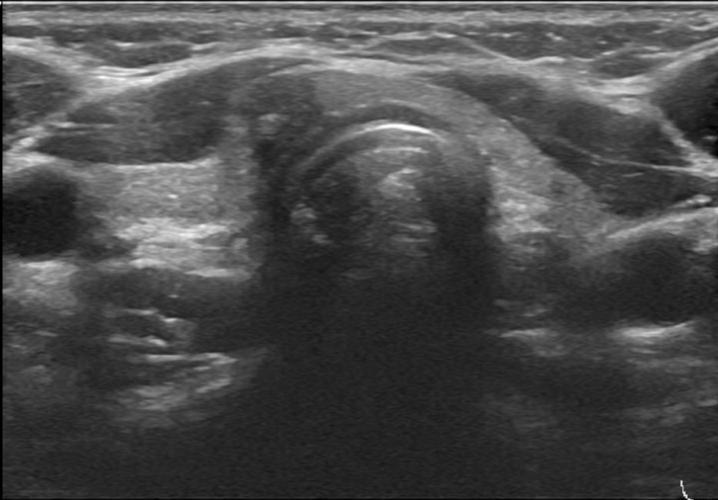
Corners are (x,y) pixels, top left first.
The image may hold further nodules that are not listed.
Grey-scale thyroid ultrasound image.
FINDINGS
A thyroid nodule is seen at (232,73) to (332,159).
BIOPSY
Malignant.